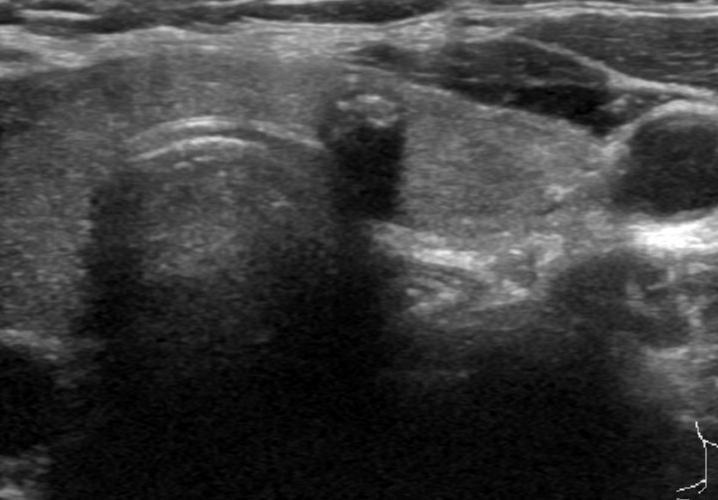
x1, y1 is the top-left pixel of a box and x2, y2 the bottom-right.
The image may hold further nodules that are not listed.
B-mode thyroid ultrasound.
nodule box: (x1=308 y1=77 x2=416 y2=151)
biopsy: malignant